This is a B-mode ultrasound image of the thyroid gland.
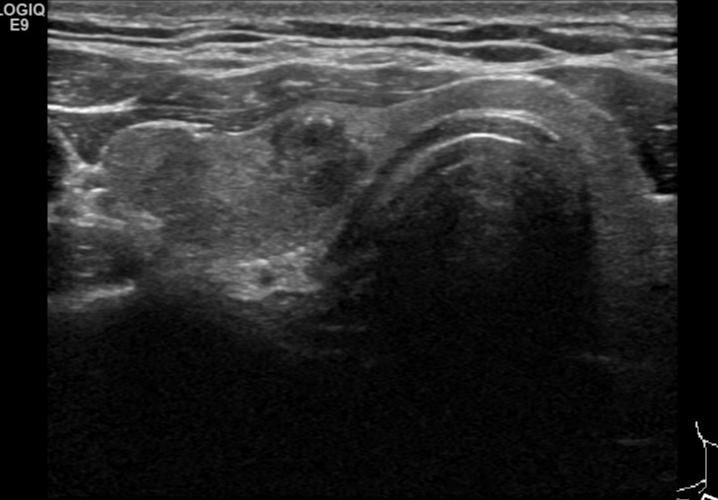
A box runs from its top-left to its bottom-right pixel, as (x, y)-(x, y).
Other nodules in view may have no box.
biopsy: malignant
nodule box: (259, 102)-(376, 216)